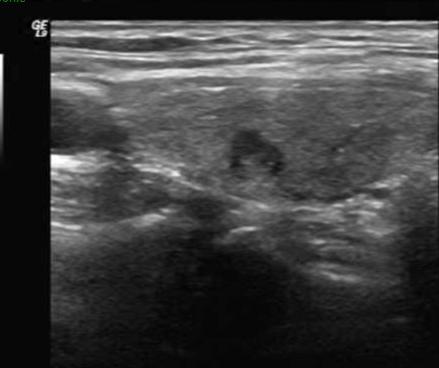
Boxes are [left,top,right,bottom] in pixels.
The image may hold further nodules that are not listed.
Thyroid sonogram, B-mode.
Ultrasound: Thyroid nodule at [223,122,293,188]. It spans about a sixth of the image width.
Biopsy: Malignant nodule.